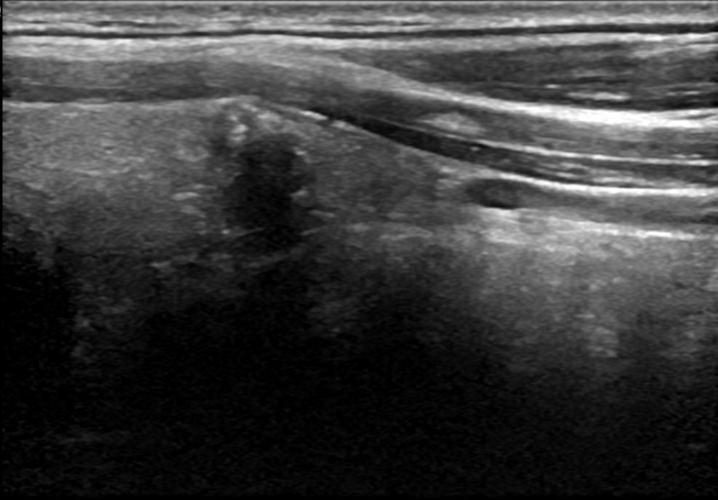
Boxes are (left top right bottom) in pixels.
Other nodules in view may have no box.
Ultrasound of the thyroid gland, two-dimensional grey-scale view.
Biopsy result: malignant
Nodule: (199 91 312 230)